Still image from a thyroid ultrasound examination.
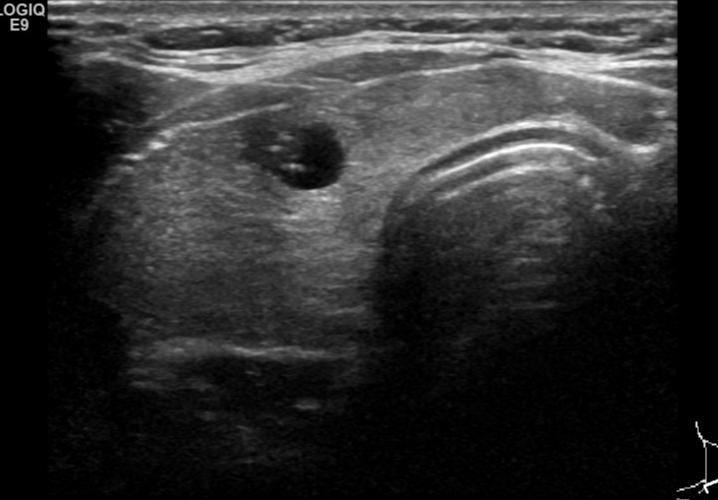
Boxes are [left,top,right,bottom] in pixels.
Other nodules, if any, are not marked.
{"nodules": [{"box": [228,99,349,199]}], "biopsy": "malignant"}